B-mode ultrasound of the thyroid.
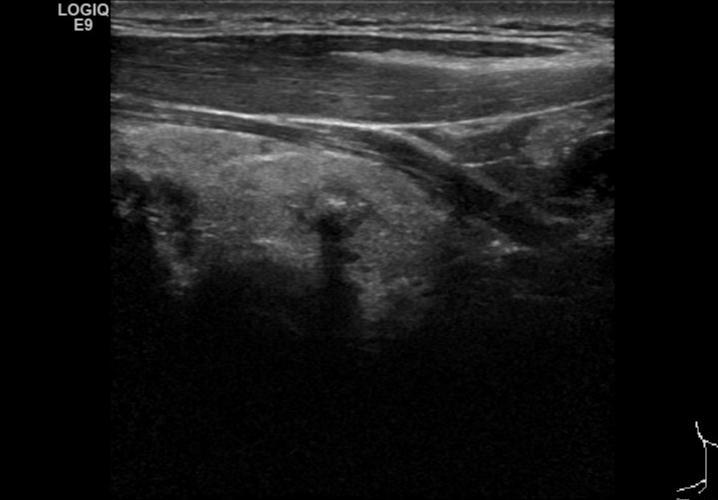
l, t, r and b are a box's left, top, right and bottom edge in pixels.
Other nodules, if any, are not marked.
Biopsy-proven malignant nodule at (l=289, t=177, r=381, b=243). Its width is about an eighth of the image's.